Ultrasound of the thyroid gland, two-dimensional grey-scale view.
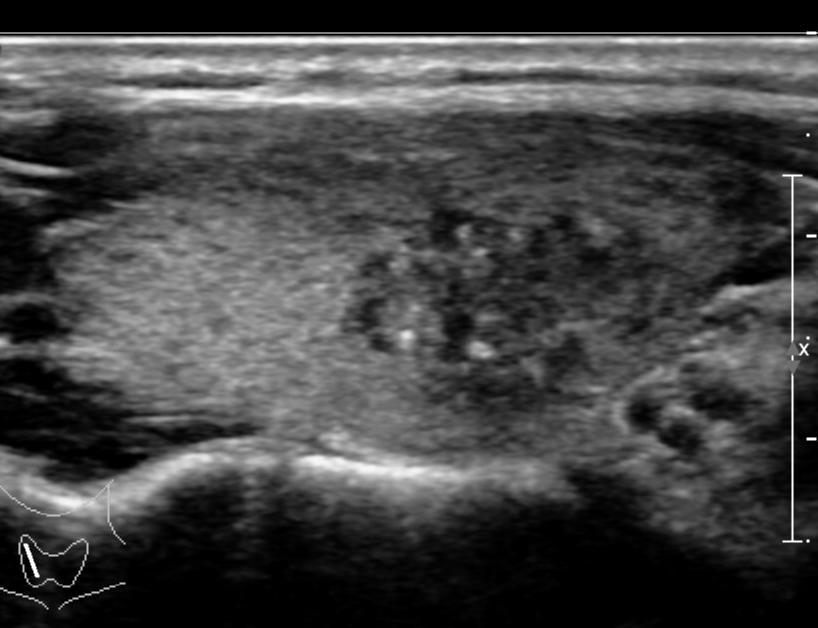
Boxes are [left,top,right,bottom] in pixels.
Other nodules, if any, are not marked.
nodule box: [341,197,663,387]
biopsy: malignant